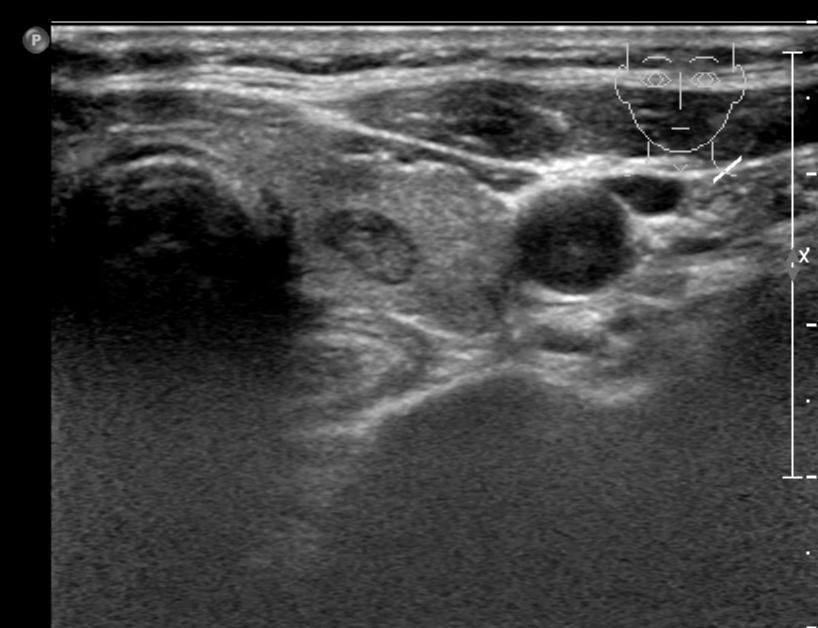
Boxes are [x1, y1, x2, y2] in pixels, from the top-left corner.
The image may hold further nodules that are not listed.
Neck ultrasound showing the thyroid, grey scale.
Ultrasound: A thyroid nodule occupies [303, 188, 431, 299].
Biopsy: Benign.